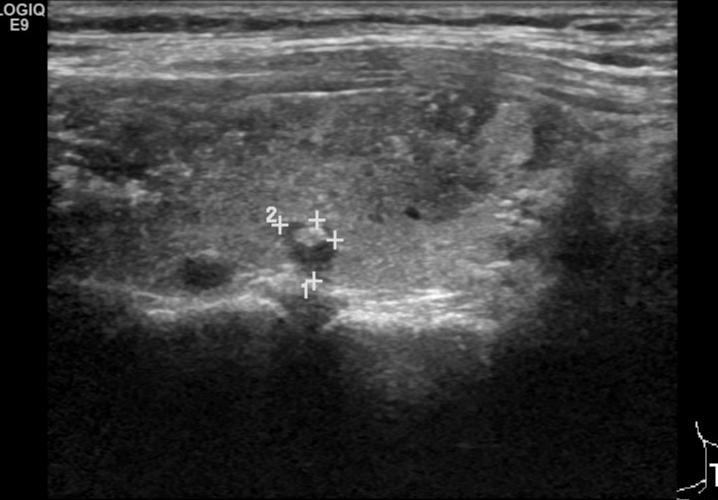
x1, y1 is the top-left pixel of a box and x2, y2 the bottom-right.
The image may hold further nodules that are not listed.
Thyroid sonogram, B-mode.
Findings: Thyroid nodule at (x1=284 y1=218 x2=332 y2=275). It spans less than a tenth of the image width.
Pathology: Malignant nodule.